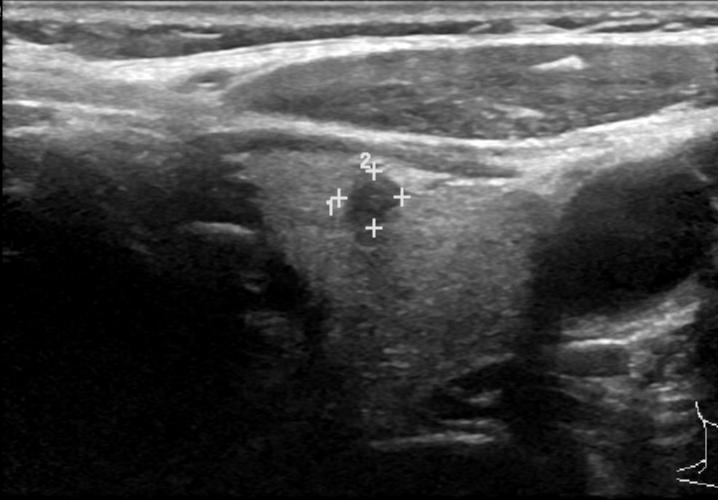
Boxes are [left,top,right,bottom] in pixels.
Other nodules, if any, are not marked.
B-mode thyroid ultrasound.
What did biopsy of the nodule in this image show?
Biopsy showed a malignant nodule.
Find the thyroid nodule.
[340,169,397,221]